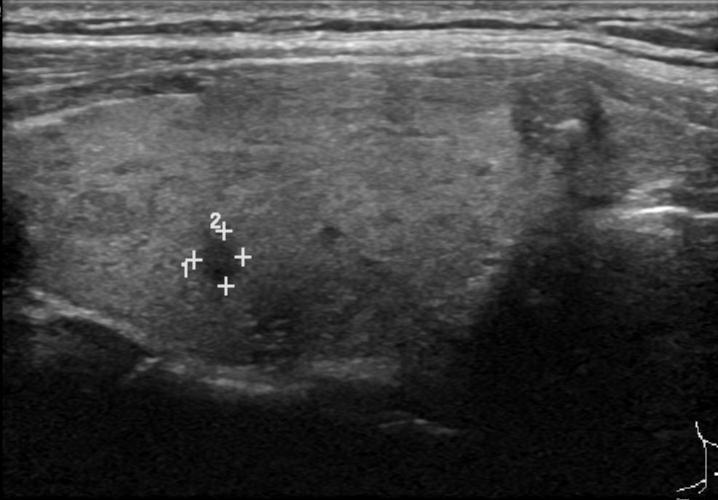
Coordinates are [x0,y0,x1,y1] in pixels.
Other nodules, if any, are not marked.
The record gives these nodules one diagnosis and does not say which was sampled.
This is a B-mode ultrasound image of the thyroid gland.
{"nodules": [{"box": [195,235,241,282]}, {"box": [501,66,603,160]}], "recorded_diagnosis": "malignant"}